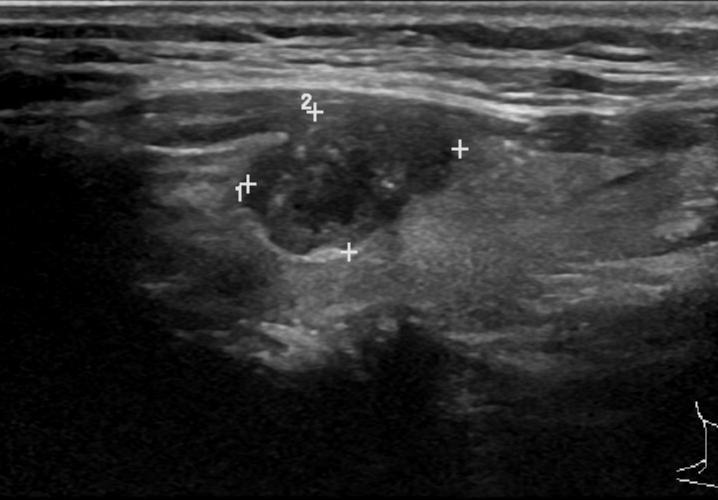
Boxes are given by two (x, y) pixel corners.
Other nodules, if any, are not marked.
Ultrasound of the thyroid gland, two-dimensional grey-scale view.
The nodule is at (241, 118)-(462, 259). It spans about a third of the image width. It was malignant on biopsy.